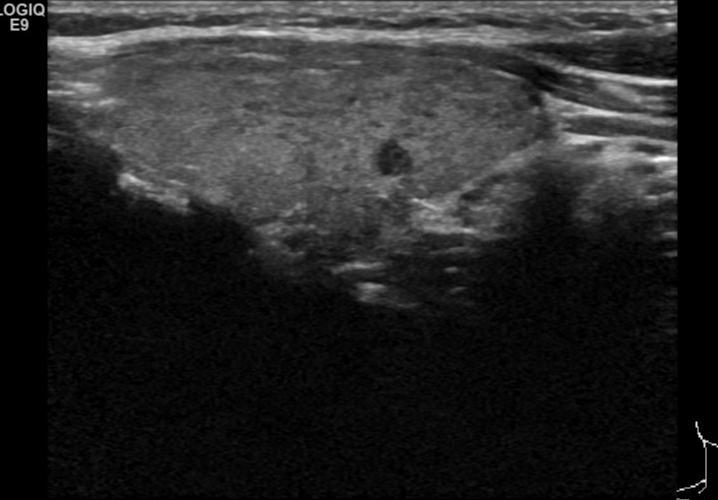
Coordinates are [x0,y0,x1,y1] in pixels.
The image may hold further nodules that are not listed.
This is a B-mode ultrasound image of the thyroid gland.
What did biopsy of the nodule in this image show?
Biopsy showed a benign nodule.
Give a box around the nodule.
At [369,131,417,184].